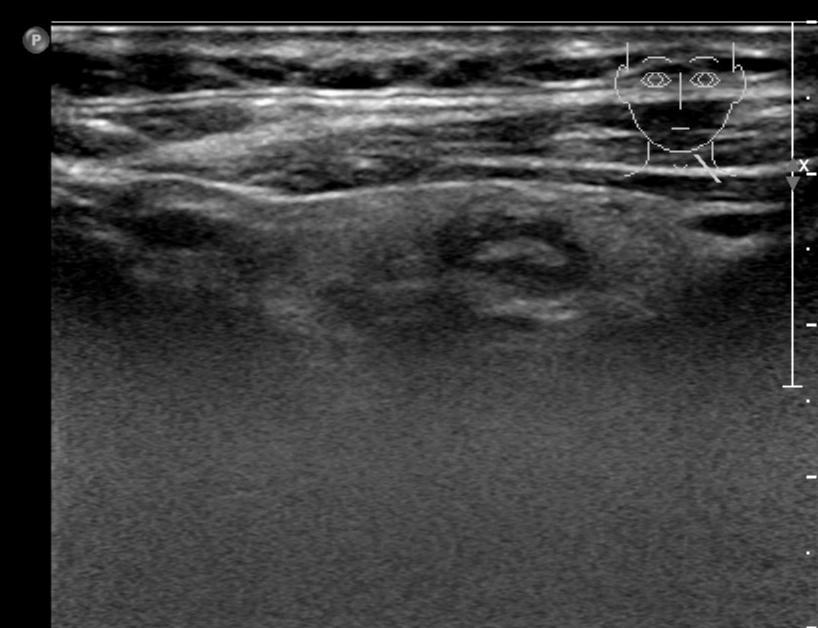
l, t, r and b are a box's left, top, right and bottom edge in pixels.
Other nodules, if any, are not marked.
Thyroid sonogram, B-mode.
A benign thyroid nodule, confirmed by biopsy, at (l=428, t=196, r=601, b=309).